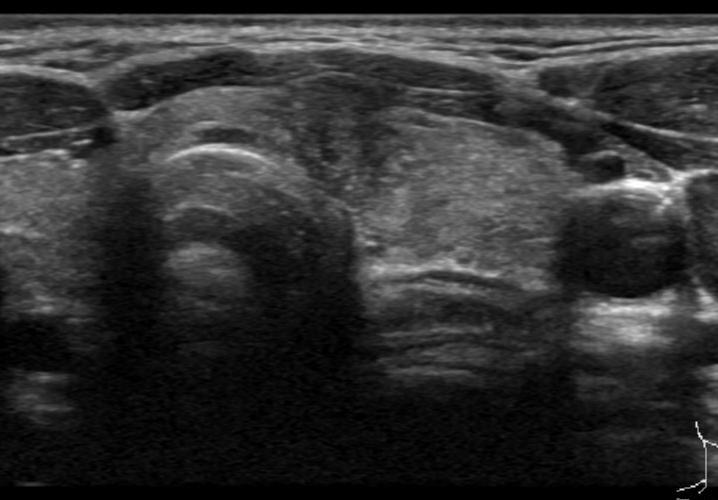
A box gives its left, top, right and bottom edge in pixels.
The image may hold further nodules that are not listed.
Thyroid sonogram, B-mode.
{"nodules": [{"box": [268, 71, 413, 211]}], "biopsy": "malignant"}